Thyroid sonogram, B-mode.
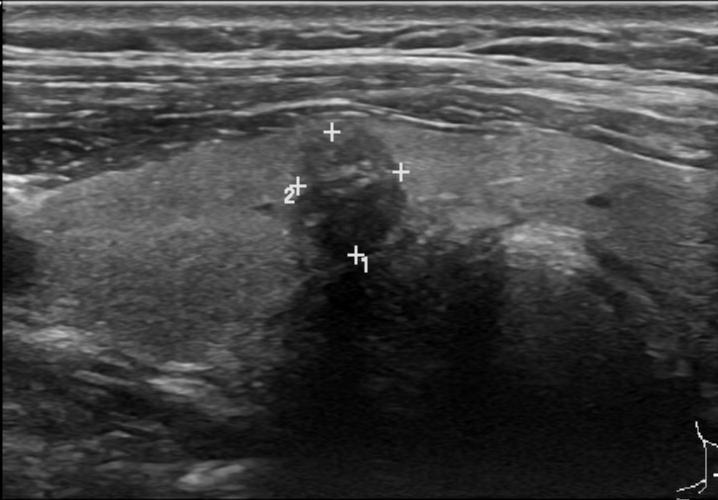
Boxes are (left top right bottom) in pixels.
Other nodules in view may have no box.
Ultrasound: There is a thyroid nodule at (289 121 406 272). It spans about a sixth of the image width.
Biopsy: Malignant nodule.